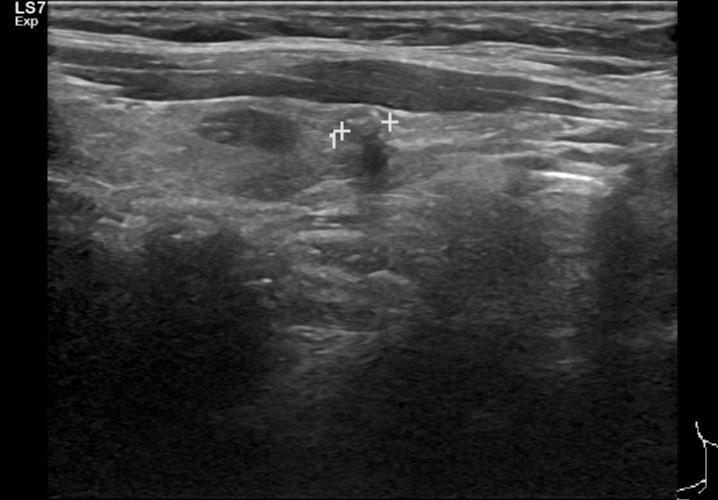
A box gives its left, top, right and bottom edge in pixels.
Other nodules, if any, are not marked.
Ultrasound of the thyroid gland, two-dimensional grey-scale view.
Findings: There is a thyroid nodule at [341, 106, 389, 142]. Its width is under a tenth of the image's.
Pathology: Malignant.